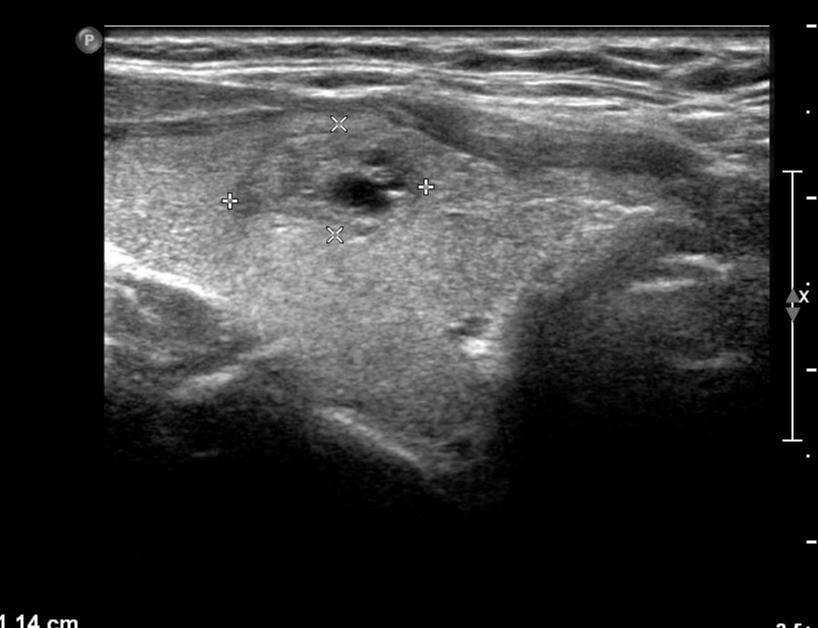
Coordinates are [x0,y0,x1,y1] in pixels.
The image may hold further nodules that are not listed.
Neck ultrasound showing the thyroid, grey scale.
Nodule: [239,127,416,227]
Biopsy result: benign